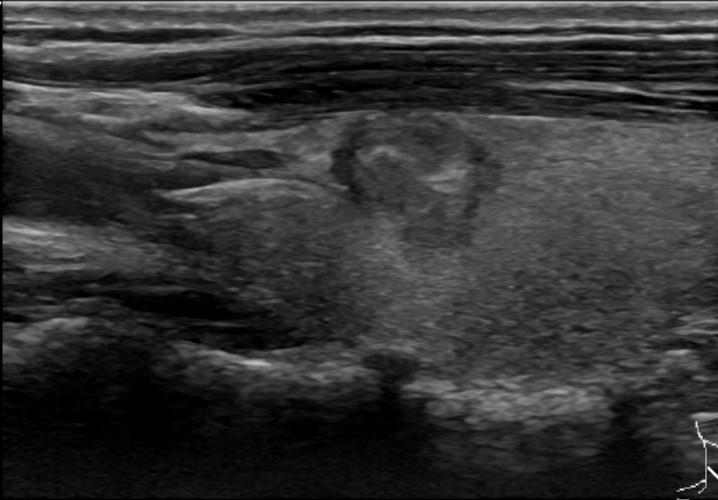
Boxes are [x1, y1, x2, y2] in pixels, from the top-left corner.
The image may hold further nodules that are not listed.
Neck ultrasound showing the thyroid, grey scale.
Nodule: [321, 108, 516, 272]
Biopsy result: malignant